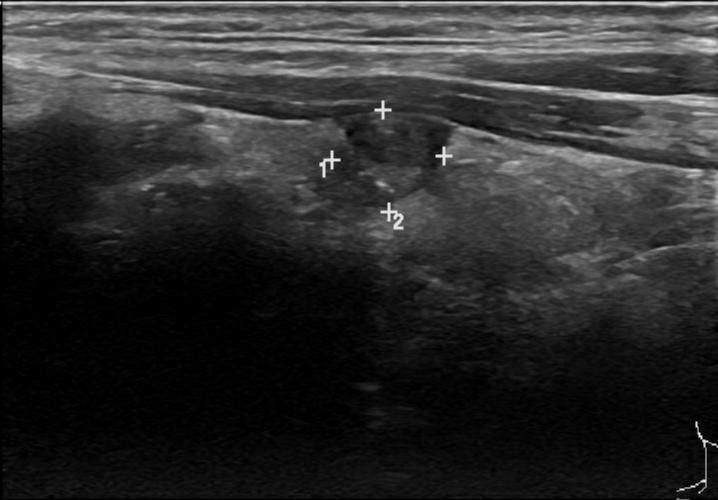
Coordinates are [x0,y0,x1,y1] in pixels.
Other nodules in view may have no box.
B-mode ultrasound of the thyroid.
{"nodules": [{"box": [335,108,447,201]}], "biopsy": "malignant"}